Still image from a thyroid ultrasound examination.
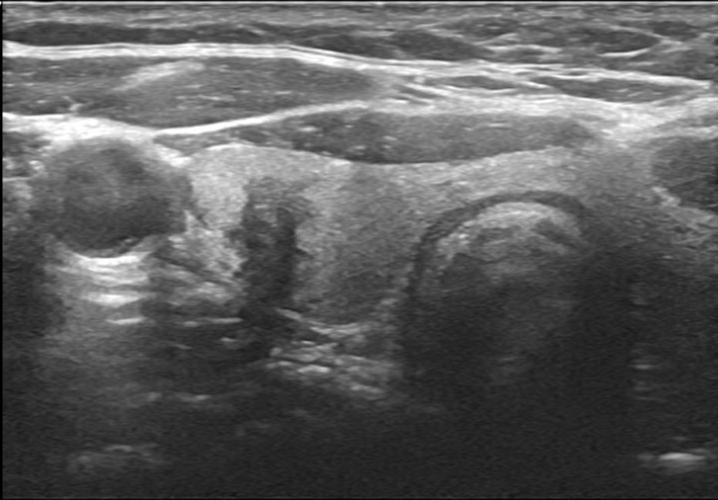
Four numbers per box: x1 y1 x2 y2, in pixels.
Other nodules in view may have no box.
Finding: The nodule is at (228 172 315 296). It spans about an eighth of the image width.
Outcome: Malignant nodule.